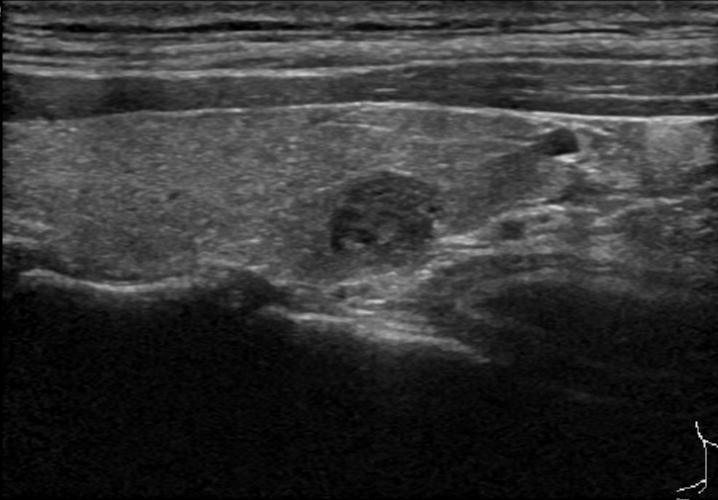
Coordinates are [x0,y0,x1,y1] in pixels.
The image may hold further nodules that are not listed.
B-mode ultrasound of the thyroid.
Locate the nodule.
[310,165,441,264]
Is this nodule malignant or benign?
It was benign on biopsy.